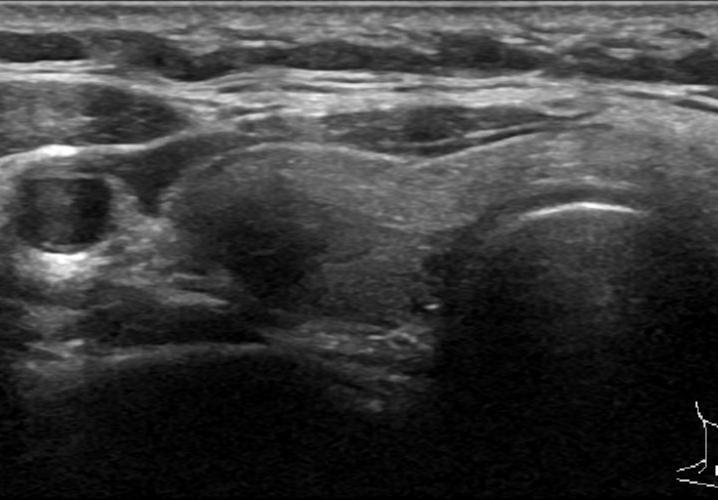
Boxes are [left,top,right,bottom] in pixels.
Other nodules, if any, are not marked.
Neck ultrasound showing the thyroid, grey scale.
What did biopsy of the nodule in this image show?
Malignant on biopsy.
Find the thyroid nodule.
At [179,177,355,321].